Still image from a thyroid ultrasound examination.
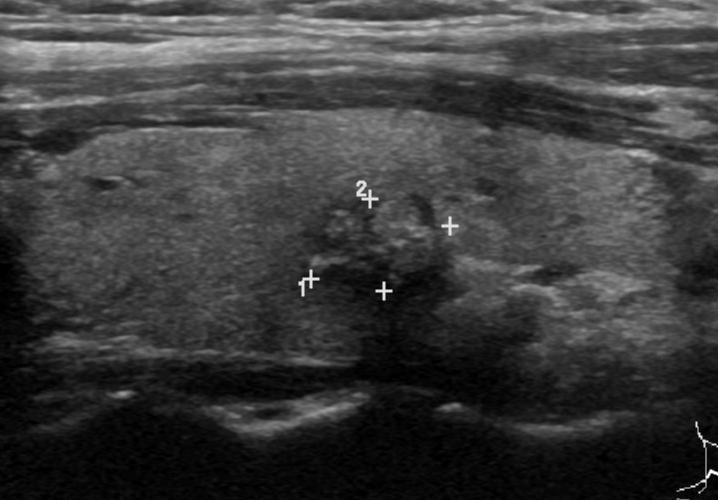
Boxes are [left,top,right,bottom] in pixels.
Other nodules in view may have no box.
The nodule is at [308,194,441,280]. Biopsy result: malignant.